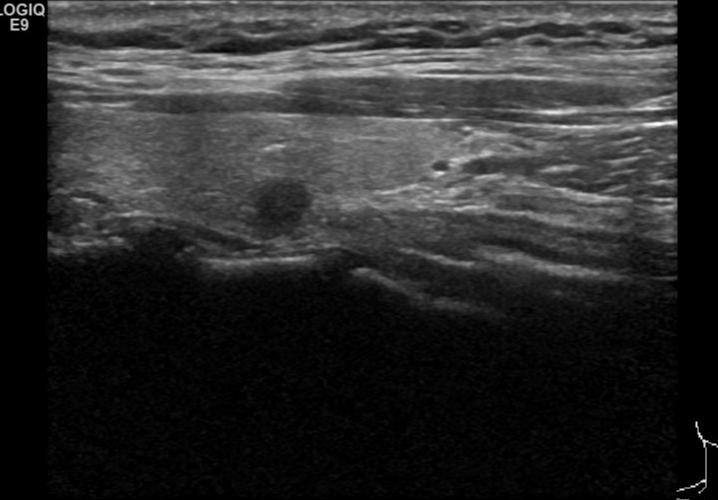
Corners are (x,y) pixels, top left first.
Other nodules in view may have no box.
Still image from a thyroid ultrasound examination.
A thyroid nodule is seen at (238,167) to (329,251). It spans about an eighth of the image width. The biopsy-confirmed diagnosis is malignant.